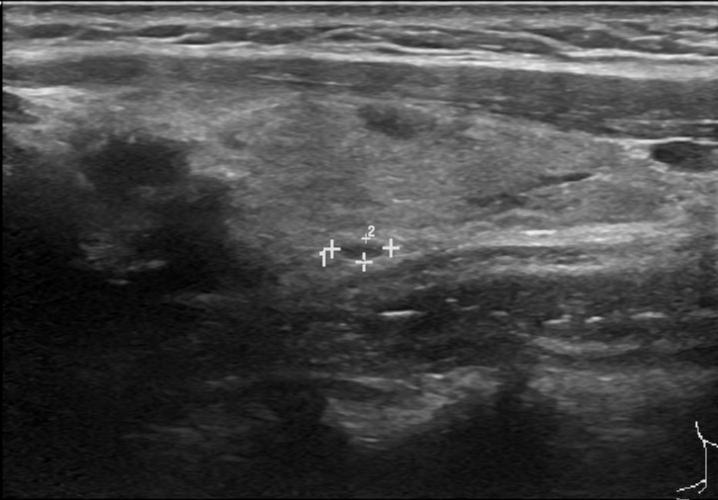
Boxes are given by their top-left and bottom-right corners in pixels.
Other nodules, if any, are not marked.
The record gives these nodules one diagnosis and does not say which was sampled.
Still image from a thyroid ultrasound examination.
FINDINGS
Two nodules are marked, from left to right: (341,240) to (388,260); (354,98) to (435,138).
DIAGNOSIS
Benign (one diagnosis for the nodules together).